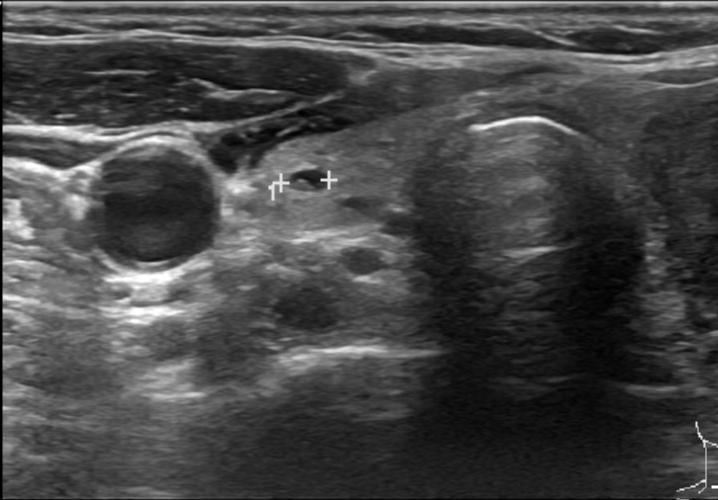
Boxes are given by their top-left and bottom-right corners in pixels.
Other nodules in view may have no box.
Still image from a thyroid ultrasound examination.
Biopsy result: benign
Nodule: (283,156) to (329,206)